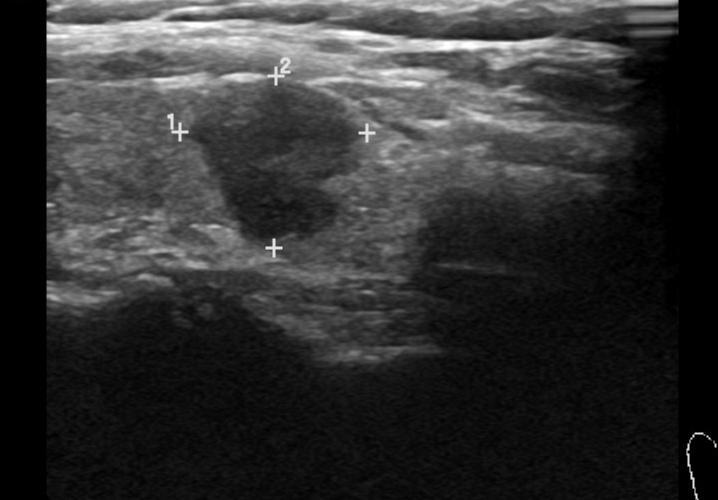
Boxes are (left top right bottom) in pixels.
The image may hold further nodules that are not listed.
Neck ultrasound showing the thyroid, grey scale.
Biopsy-proven malignant nodule at (193 79 362 240).